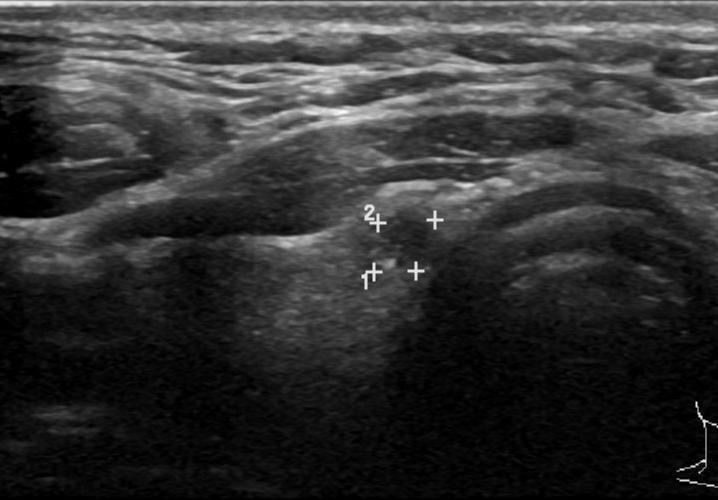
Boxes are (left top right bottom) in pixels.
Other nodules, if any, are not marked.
B-mode ultrasound of the thyroid.
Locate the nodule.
(384 208 435 275)
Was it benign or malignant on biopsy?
Malignant.